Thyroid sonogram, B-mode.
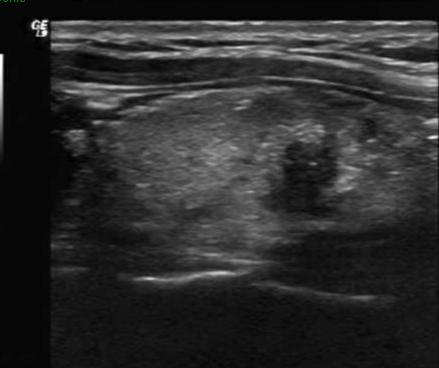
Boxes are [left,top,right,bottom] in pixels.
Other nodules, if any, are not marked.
{"nodules": [{"box": [249,102,363,221]}], "biopsy": "malignant"}